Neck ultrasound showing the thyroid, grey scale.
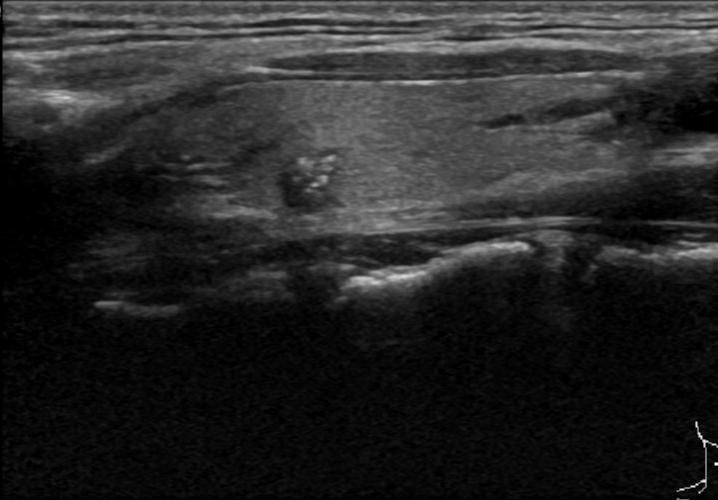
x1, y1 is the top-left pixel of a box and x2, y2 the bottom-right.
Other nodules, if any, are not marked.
FINDINGS
A thyroid nodule is seen at (x1=271 y1=142 x2=348 y2=220).
BIOPSY
Malignant nodule.